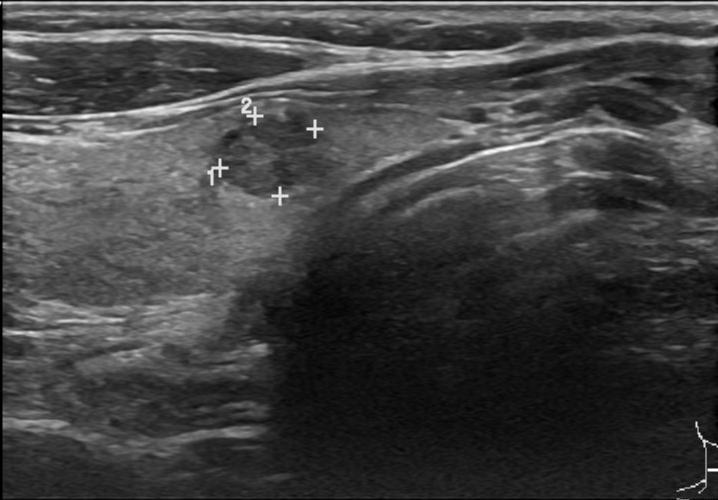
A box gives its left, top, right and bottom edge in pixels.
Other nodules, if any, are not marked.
Still image from a thyroid ultrasound examination.
{"nodules": [{"box": [213, 115, 311, 197]}], "biopsy": "malignant"}